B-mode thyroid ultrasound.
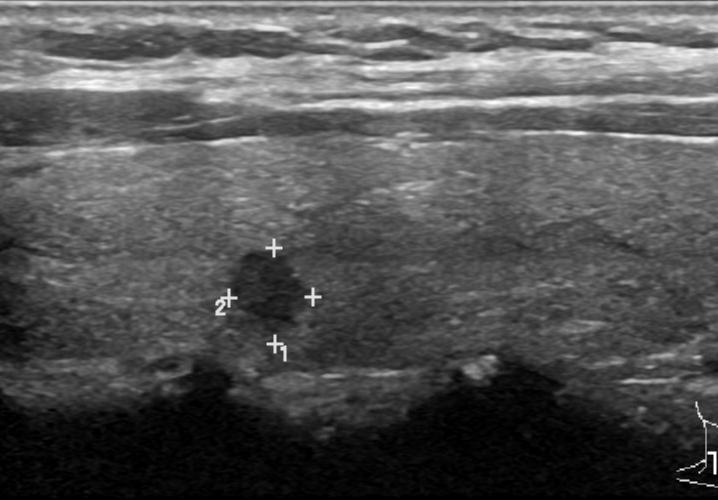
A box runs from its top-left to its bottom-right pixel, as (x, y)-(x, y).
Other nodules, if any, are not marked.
Ultrasound: A thyroid nodule occupies (225, 246)-(304, 332). Its width is about a tenth of the image's.
Biopsy: Malignant nodule.